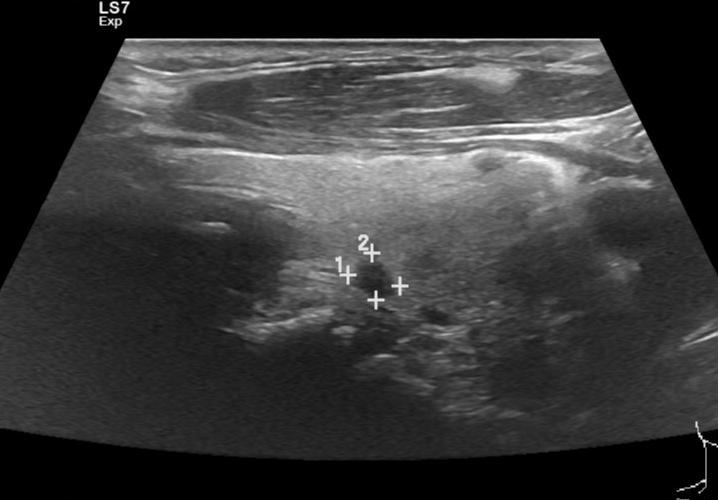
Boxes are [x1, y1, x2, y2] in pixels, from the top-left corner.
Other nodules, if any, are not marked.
Still image from a thyroid ultrasound examination.
A thyroid nodule is seen at [352, 254, 394, 298]. Biopsy confirmed a benign nodule.